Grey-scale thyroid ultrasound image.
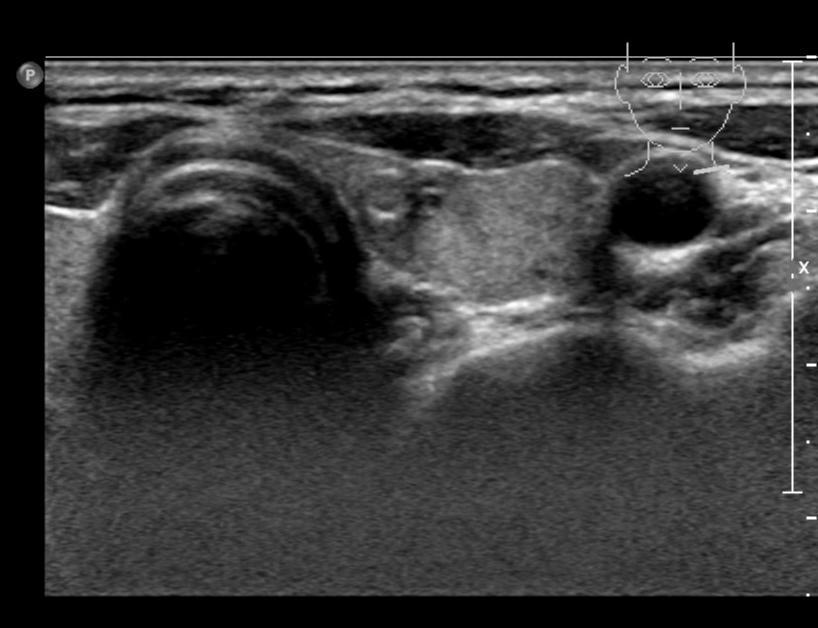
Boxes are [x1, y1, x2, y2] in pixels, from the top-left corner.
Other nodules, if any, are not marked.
Biopsy-proven benign nodule at [347, 159, 429, 228].